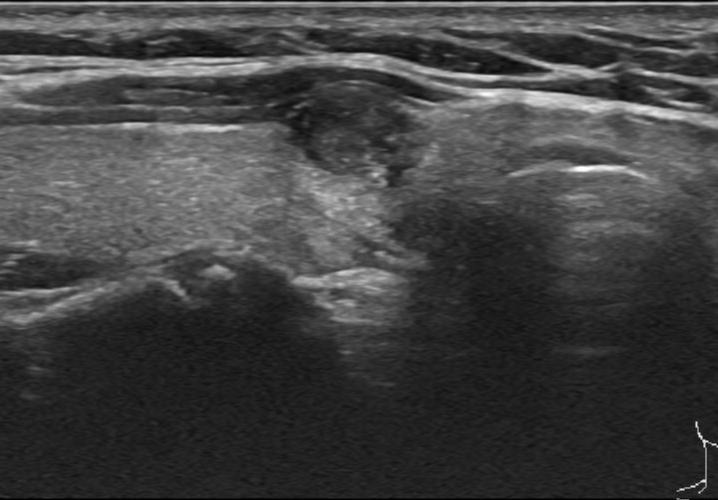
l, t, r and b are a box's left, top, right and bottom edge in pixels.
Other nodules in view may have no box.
B-mode thyroid ultrasound.
Findings: A thyroid nodule is seen at (l=275, t=73, r=430, b=199). Its width is about a fifth of the image's.
Pathology: Malignant.